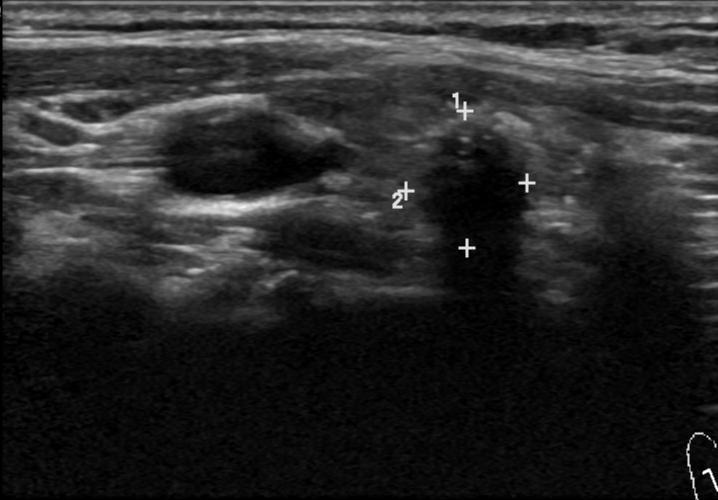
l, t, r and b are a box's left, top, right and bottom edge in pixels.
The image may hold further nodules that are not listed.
This is a B-mode ultrasound image of the thyroid gland.
Biopsy result: malignant
Nodule: (l=409, t=116, r=529, b=241)